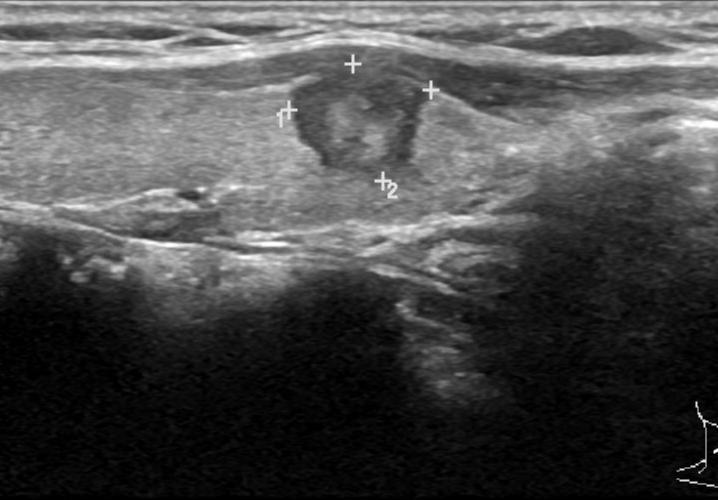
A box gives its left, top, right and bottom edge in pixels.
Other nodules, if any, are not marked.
This is a B-mode ultrasound image of the thyroid gland.
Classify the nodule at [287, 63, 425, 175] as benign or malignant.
Malignant on biopsy.